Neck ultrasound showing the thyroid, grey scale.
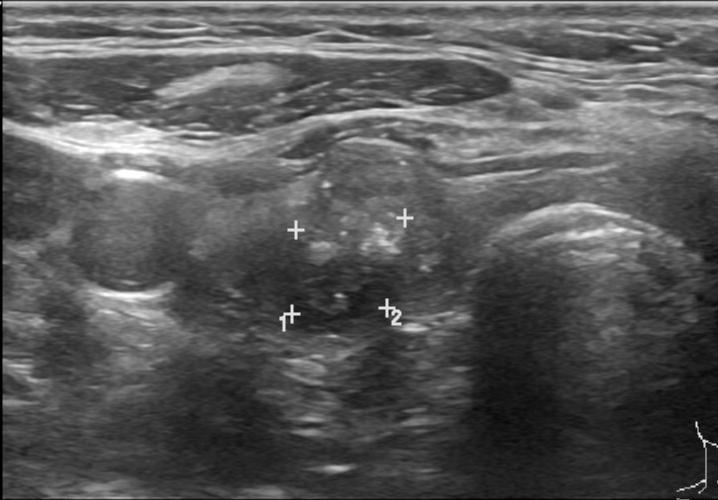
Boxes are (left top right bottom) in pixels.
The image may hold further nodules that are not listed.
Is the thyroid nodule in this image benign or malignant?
Biopsy showed a malignant nodule.
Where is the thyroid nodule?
The nodule is at (285 218 410 316).